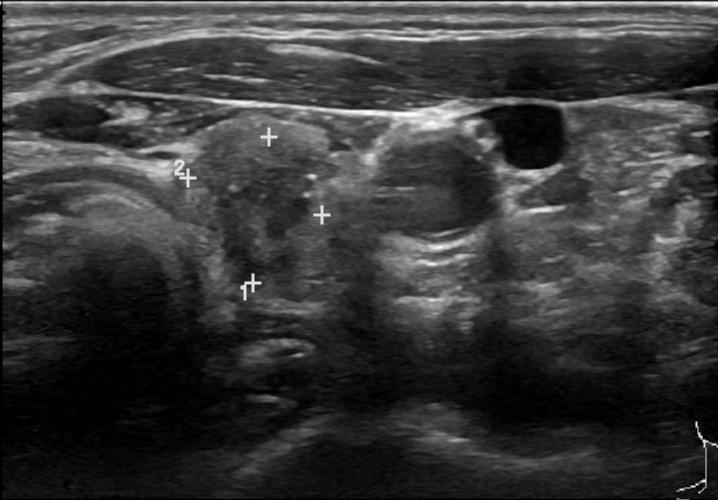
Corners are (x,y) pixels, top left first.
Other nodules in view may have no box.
Ultrasound of the thyroid gland, two-dimensional grey-scale view.
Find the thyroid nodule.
At (184,130) to (317,279).
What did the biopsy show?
It was malignant on biopsy.